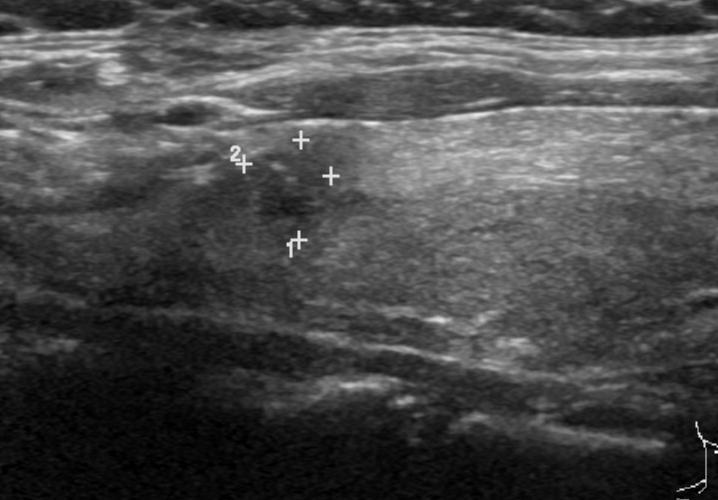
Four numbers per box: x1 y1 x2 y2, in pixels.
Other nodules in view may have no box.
Ultrasound of the thyroid gland, two-dimensional grey-scale view.
Pathology: malignant
Location: (240 141 318 234)